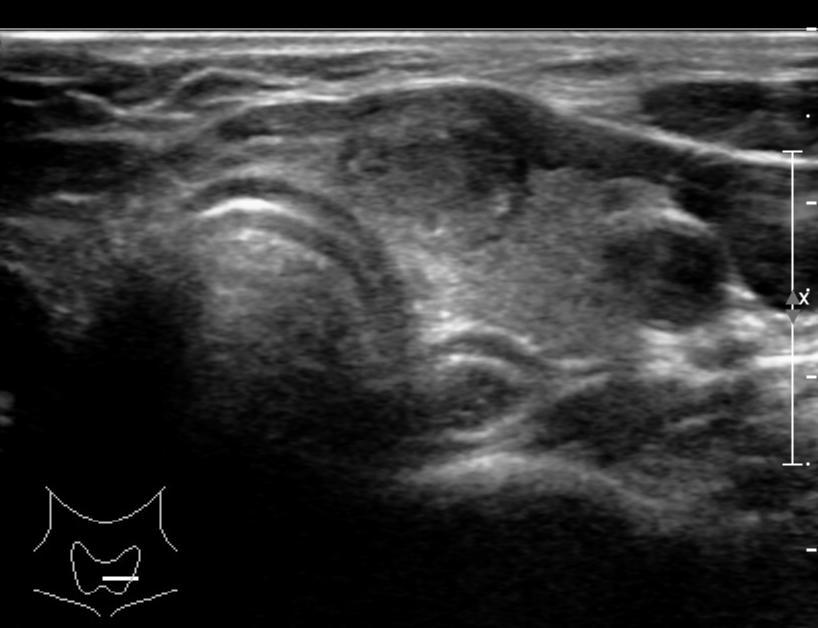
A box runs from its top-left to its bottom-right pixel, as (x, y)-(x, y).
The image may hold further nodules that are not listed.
Grey-scale thyroid ultrasound image.
FINDINGS
The nodule is at (331, 100)-(541, 262).
BIOPSY
Malignant nodule.